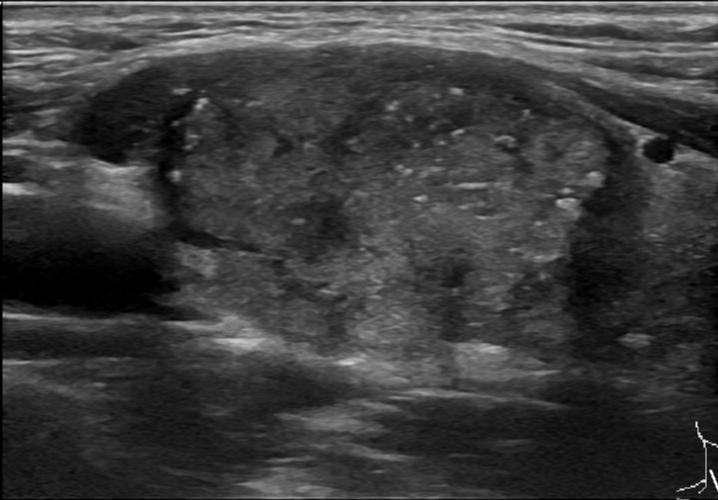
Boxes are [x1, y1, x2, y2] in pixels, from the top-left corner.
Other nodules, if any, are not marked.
Thyroid sonogram, B-mode.
Biopsy-proven malignant nodule at [155, 59, 637, 329].